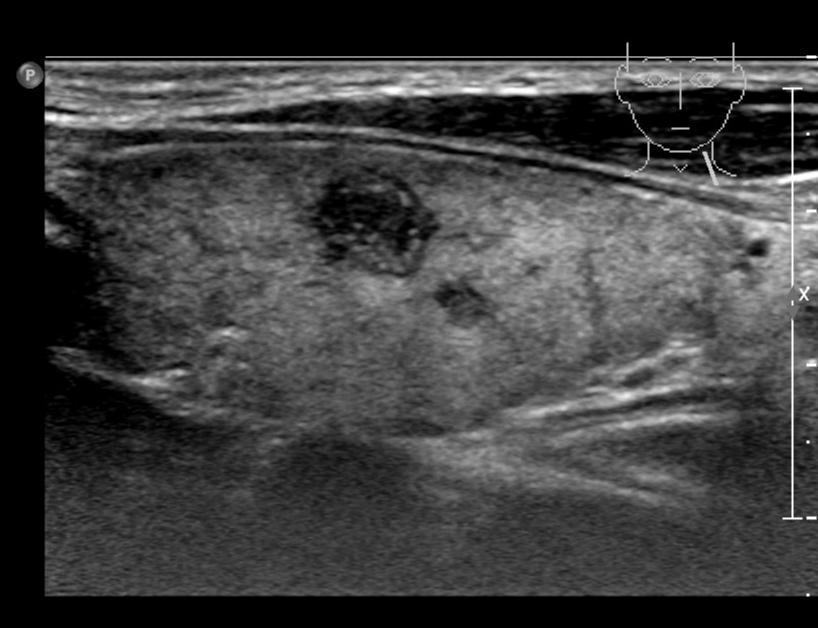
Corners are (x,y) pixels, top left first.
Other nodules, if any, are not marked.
B-mode ultrasound of the thyroid.
Location: (309,164) to (431,286)
Pathology: malignant